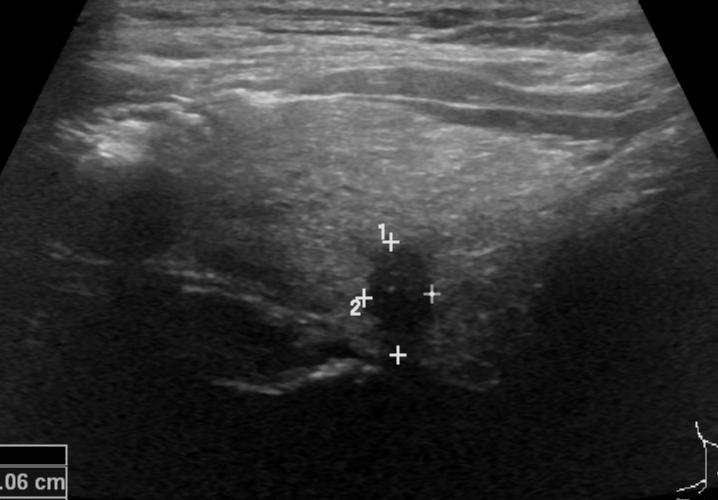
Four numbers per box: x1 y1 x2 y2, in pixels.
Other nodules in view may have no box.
B-mode thyroid ultrasound.
Finding: A nodule lies at (366 248 433 348). It spans about a tenth of the image width.
Outcome: Malignant.